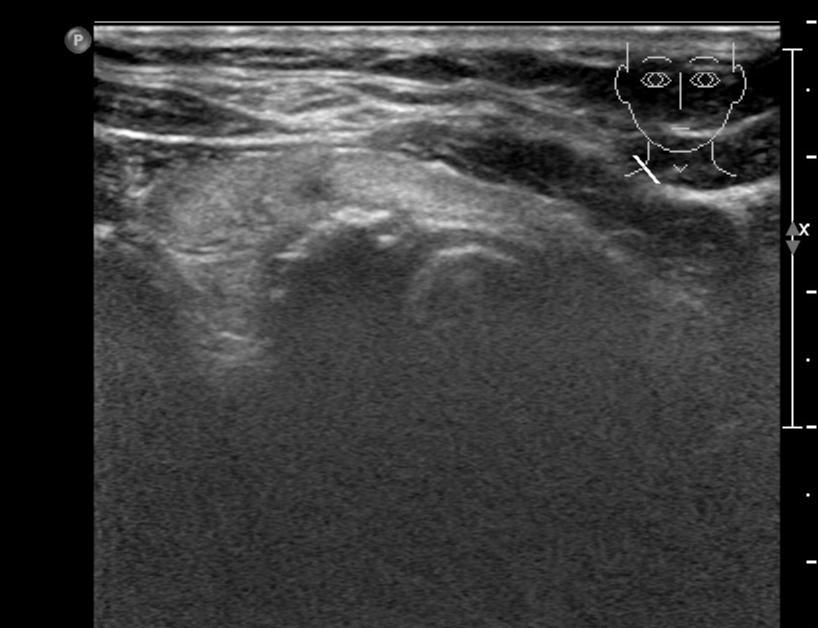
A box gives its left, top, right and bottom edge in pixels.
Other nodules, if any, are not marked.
Neck ultrasound showing the thyroid, grey scale.
There is a thyroid nodule at [269, 193, 407, 315]. The biopsy-confirmed diagnosis is malignant.